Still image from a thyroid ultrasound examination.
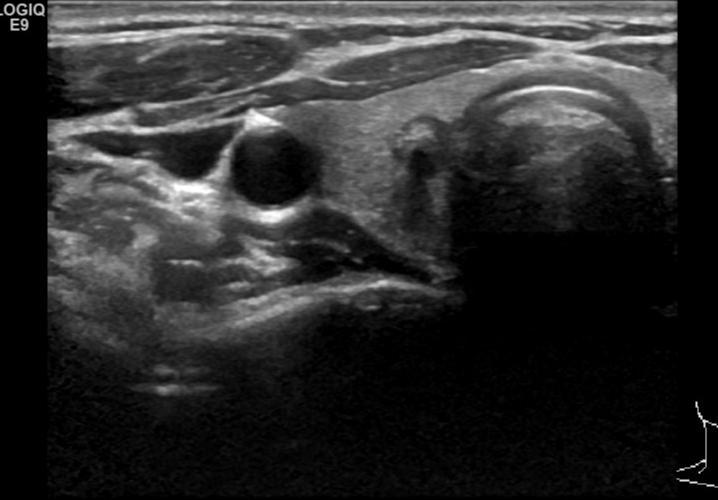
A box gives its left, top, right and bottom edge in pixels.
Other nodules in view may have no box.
There is a thyroid nodule at [386, 108, 455, 182]. Its width is about a tenth of the image's. The biopsy-confirmed diagnosis is malignant.